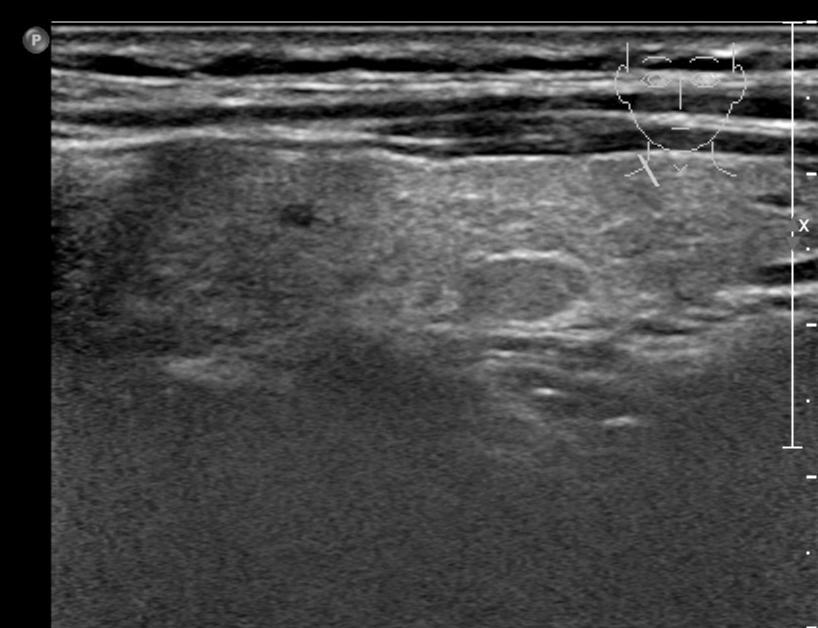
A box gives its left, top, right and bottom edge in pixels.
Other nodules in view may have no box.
Ultrasound of the thyroid gland, two-dimensional grey-scale view.
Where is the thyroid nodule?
The nodule is at [275, 193, 328, 235].
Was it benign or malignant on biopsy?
Benign.